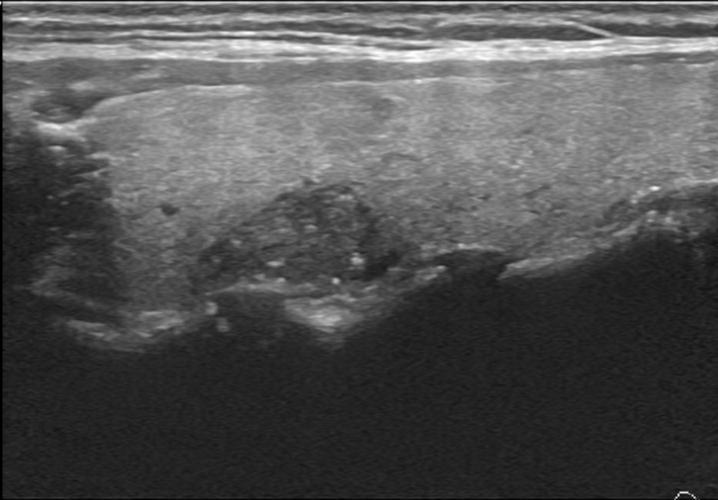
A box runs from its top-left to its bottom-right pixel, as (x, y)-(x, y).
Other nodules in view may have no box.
This is a B-mode ultrasound image of the thyroid gland.
nodule box: (168, 171)-(396, 296)
biopsy: malignant